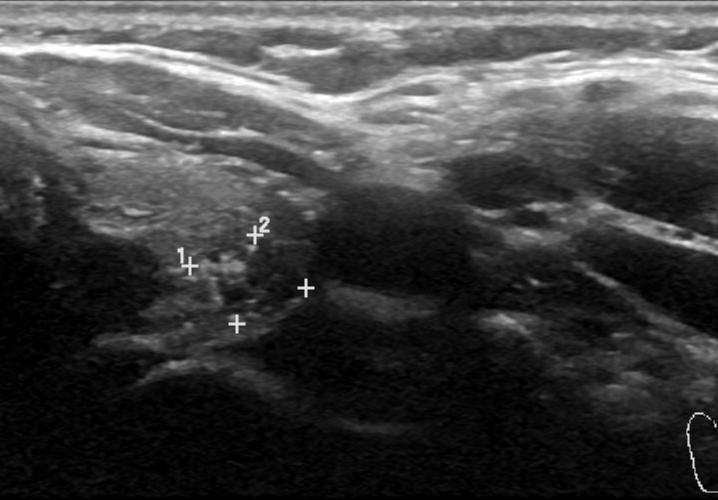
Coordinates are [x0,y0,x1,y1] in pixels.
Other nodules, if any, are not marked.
Ultrasound of the thyroid gland, two-dimensional grey-scale view.
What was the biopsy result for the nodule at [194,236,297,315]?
It was malignant on biopsy.